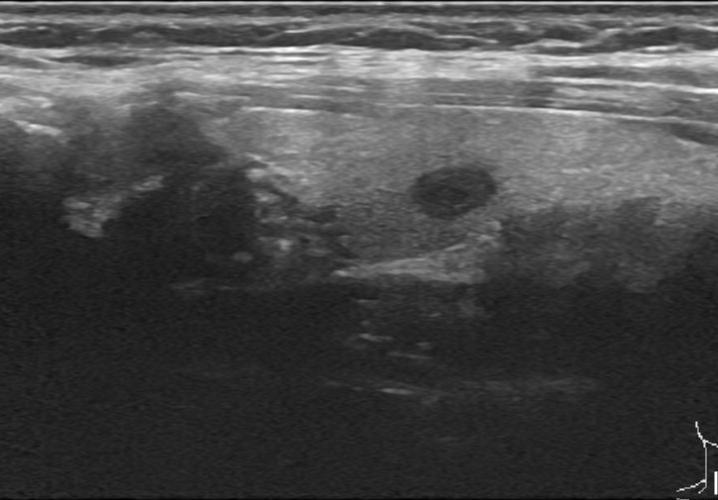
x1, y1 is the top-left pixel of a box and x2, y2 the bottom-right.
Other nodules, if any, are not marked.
B-mode thyroid ultrasound.
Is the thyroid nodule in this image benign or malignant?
Benign.
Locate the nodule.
The nodule is at (x1=404 y1=158 x2=505 y2=224).